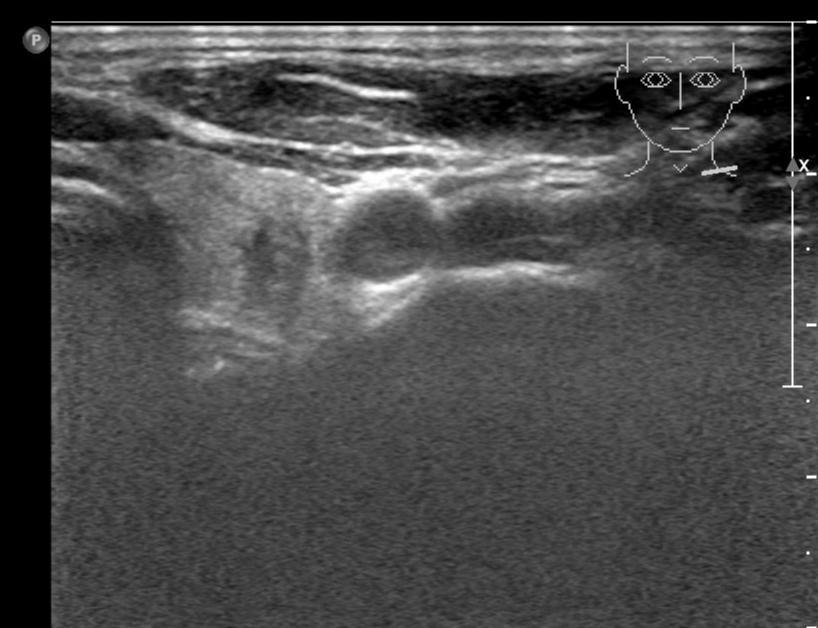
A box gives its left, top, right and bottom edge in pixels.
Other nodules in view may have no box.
Ultrasound of the thyroid gland, two-dimensional grey-scale view.
Findings: A nodule lies at [223, 194, 319, 324].
Pathology: Malignant.